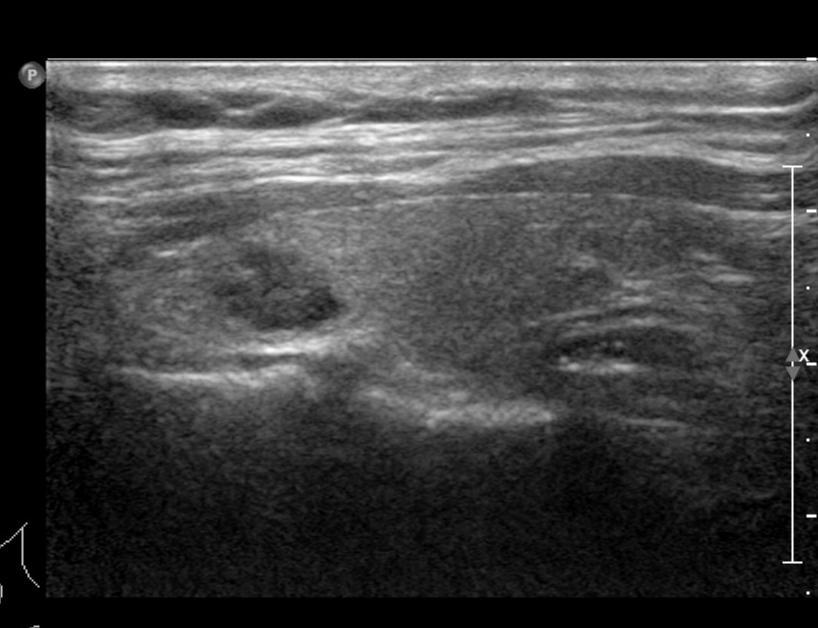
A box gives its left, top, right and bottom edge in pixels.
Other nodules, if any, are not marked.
Neck ultrasound showing the thyroid, grey scale.
The nodule is at [202, 230, 354, 340]. Biopsy showed it to be benign.